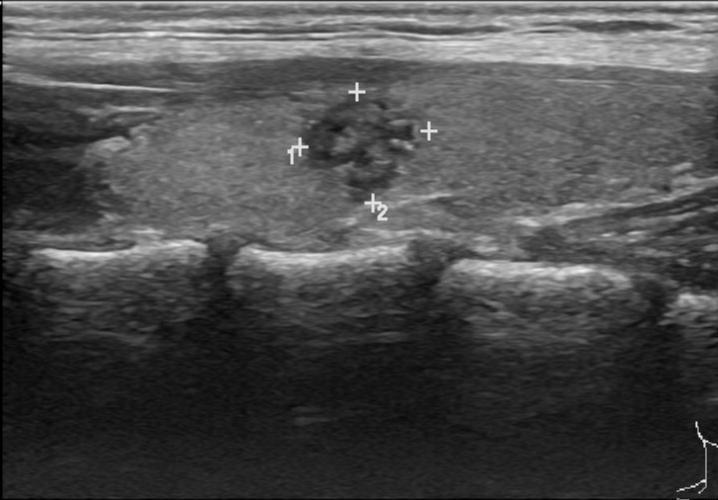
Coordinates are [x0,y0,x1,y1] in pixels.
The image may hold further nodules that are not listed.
Grey-scale thyroid ultrasound image.
Findings: The nodule is at [299,95,420,203].
Pathology: Malignant.